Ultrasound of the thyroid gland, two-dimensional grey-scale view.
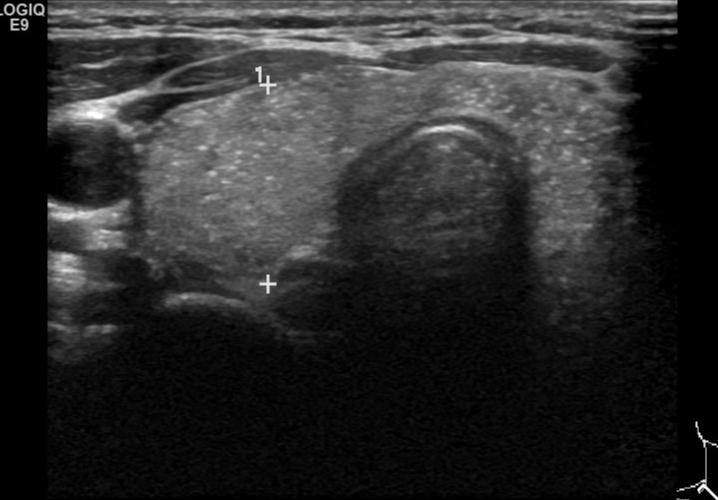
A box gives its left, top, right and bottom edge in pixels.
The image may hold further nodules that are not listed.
Finding: The nodule is at [136, 79, 360, 284].
Outcome: Malignant nodule.